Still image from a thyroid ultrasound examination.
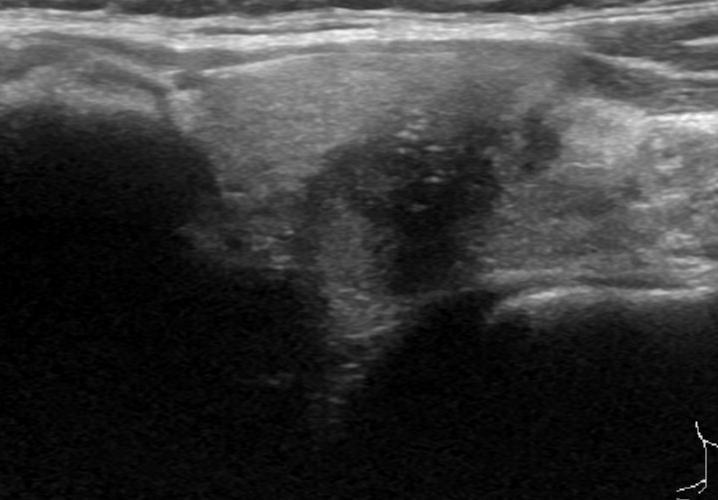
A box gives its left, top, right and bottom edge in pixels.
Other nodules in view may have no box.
The nodule is at [312, 83, 570, 214]. Biopsy result: malignant.